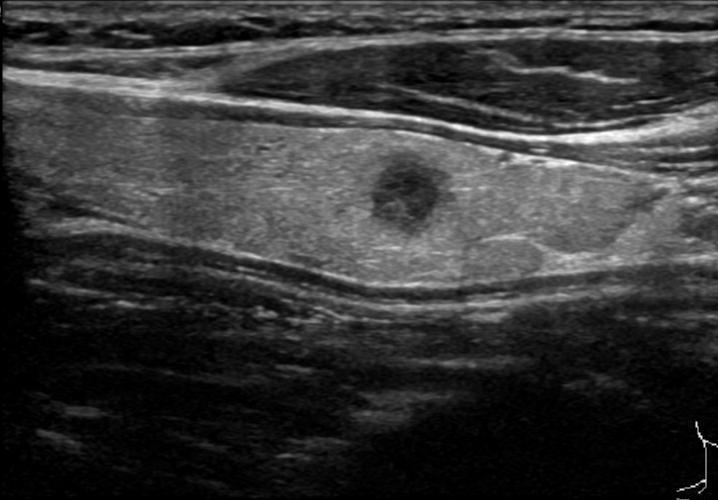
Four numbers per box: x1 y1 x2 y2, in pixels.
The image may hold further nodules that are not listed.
This is a B-mode ultrasound image of the thyroid gland.
At (364 142 452 251) there is a thyroid nodule that proved malignant on biopsy.